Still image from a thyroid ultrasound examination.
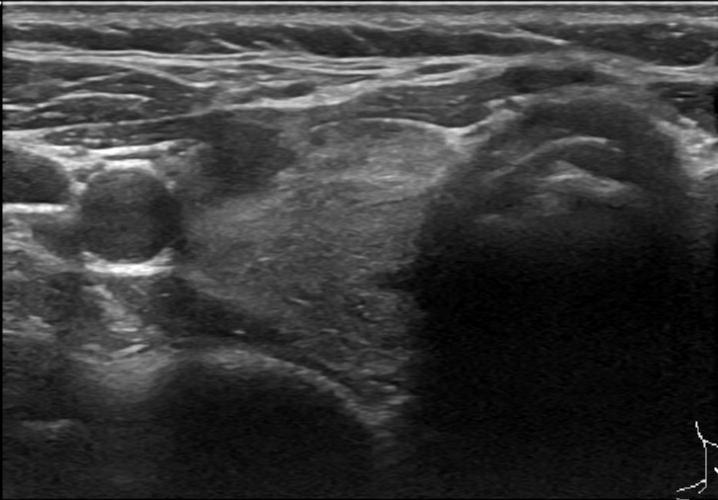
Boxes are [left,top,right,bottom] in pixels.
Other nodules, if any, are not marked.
{"nodules": [{"box": [192,115,304,203]}], "biopsy": "malignant"}